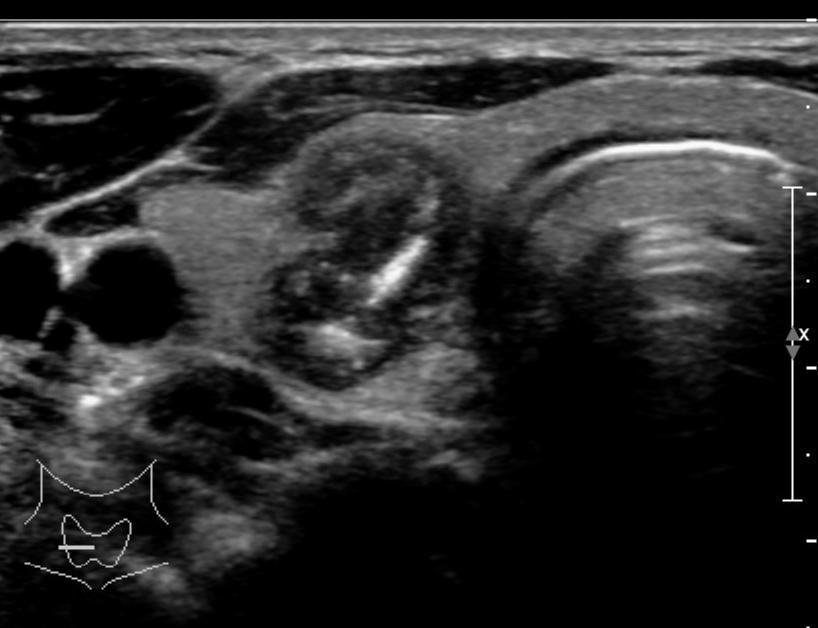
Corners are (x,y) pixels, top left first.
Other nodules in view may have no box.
Thyroid sonogram, B-mode.
A thyroid nodule occupies (252,119) to (482,387). Its width is about a quarter of the image's. Biopsy confirmed a malignant nodule.